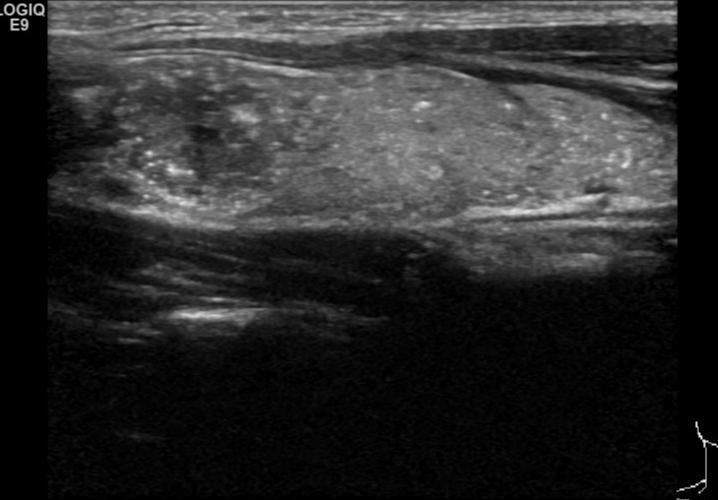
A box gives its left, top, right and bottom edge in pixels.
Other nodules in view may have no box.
B-mode thyroid ultrasound.
{"nodules": [{"box": [95, 57, 327, 219]}], "biopsy": "malignant"}